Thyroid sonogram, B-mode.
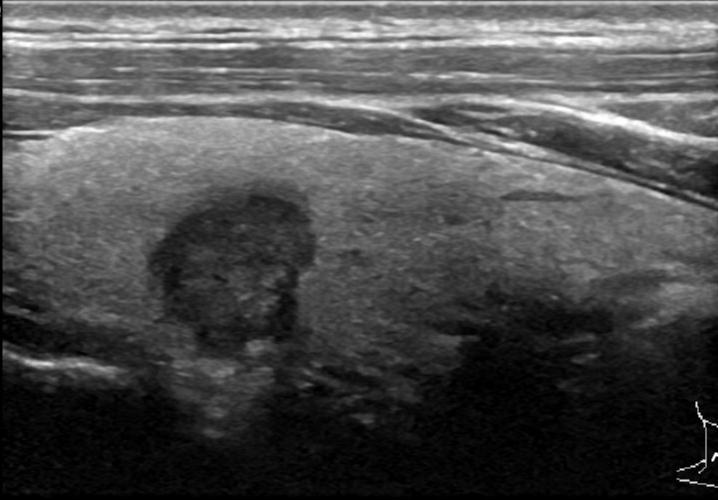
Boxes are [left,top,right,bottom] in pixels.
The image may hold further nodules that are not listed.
{"nodules": [{"box": [141,174,319,364]}], "biopsy": "malignant"}